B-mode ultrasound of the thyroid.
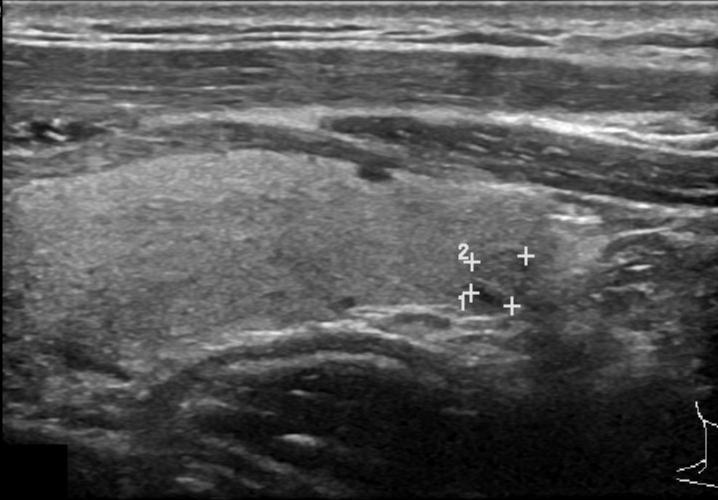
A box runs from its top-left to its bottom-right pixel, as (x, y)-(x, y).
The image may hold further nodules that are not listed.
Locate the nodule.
The nodule is at (473, 243)-(527, 317).
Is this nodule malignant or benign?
Benign on biopsy.